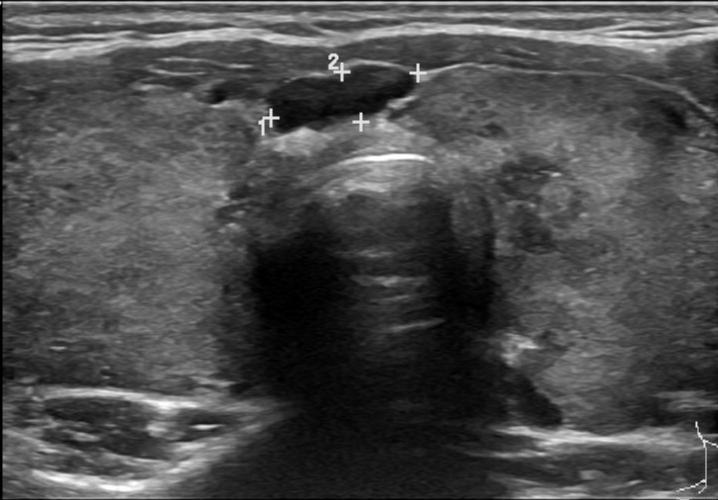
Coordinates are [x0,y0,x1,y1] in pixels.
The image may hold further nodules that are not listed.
Grey-scale thyroid ultrasound image.
{"nodules": [{"box": [268,65,418,129]}], "biopsy": "benign"}